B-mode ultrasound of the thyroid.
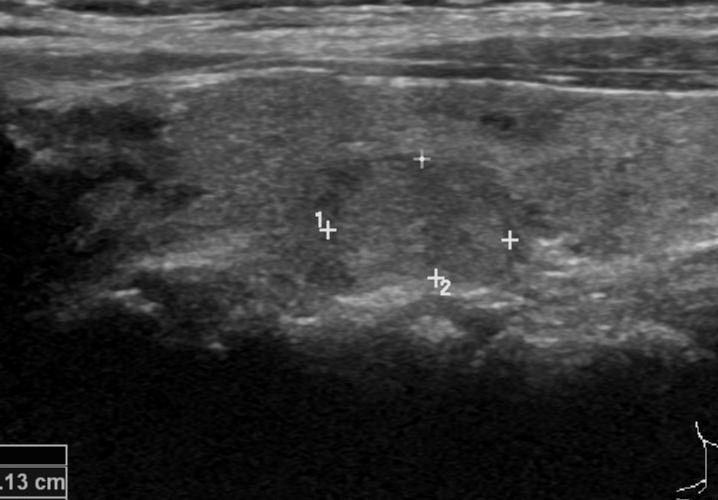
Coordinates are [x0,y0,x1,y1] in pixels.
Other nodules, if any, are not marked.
A thyroid nodule is seen at [323,148,518,290]. It spans about a quarter of the image width. Biopsy result: benign.